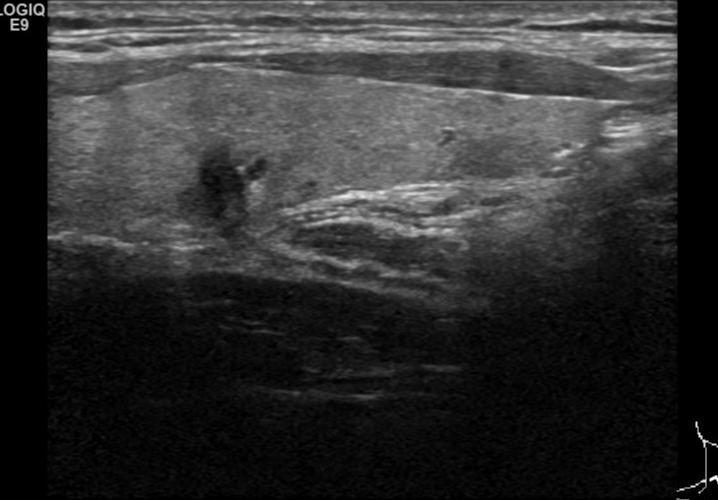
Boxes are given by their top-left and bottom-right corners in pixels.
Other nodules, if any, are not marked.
Thyroid sonogram, B-mode.
A nodule lies at (177,131) to (269,235). Biopsy result: malignant.